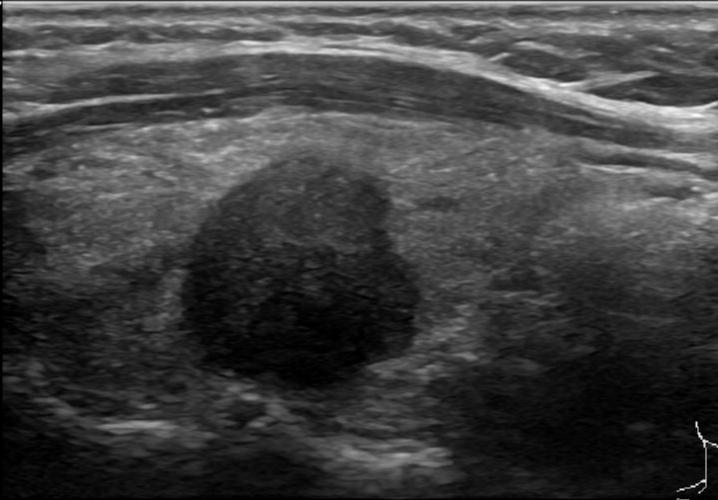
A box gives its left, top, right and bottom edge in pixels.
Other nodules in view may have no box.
Grey-scale thyroid ultrasound image.
Malignant nodule (biopsy-confirmed): [162, 127, 432, 412].